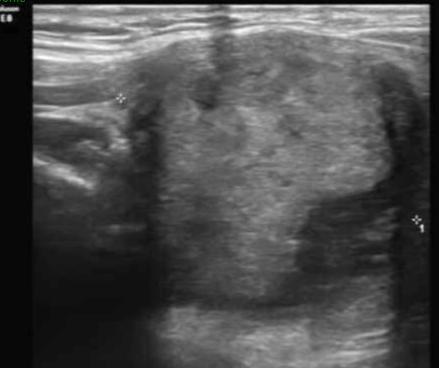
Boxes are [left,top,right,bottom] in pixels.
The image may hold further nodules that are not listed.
Neck ultrasound showing the thyroid, grey scale.
{"nodules": [{"box": [117,29,415,320]}], "biopsy": "malignant"}